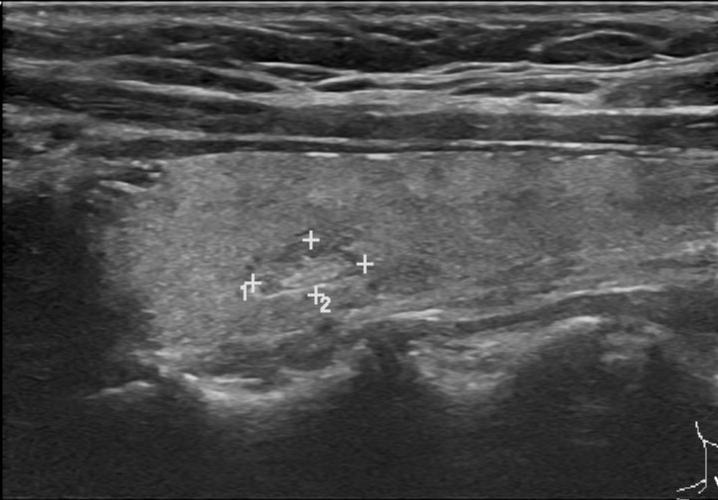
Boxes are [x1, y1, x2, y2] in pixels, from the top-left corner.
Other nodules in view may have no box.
Ultrasound of the thyroid gland, two-dimensional grey-scale view.
A benign thyroid nodule, confirmed by biopsy, at [257, 242, 360, 299].